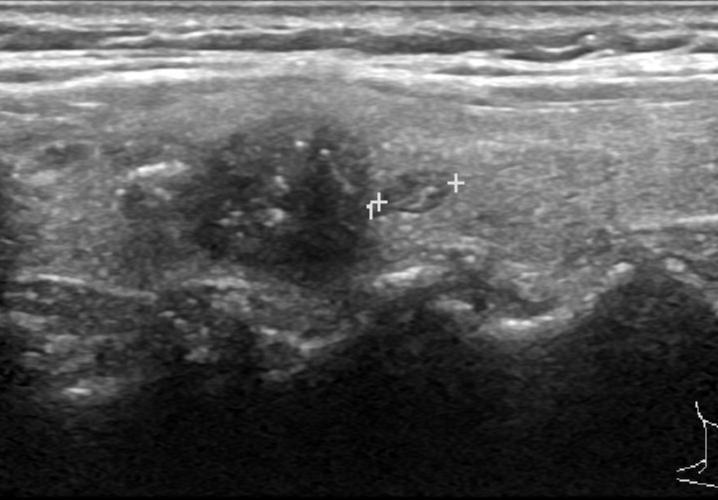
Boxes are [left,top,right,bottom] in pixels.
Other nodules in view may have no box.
Neck ultrasound showing the thyroid, grey scale.
At [372,160,450,227] there is a thyroid nodule that proved malignant on biopsy.